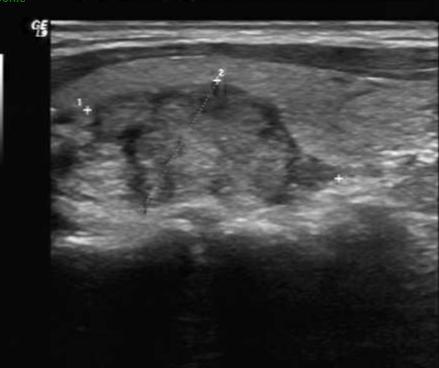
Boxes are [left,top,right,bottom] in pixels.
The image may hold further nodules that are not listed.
Neck ultrasound showing the thyroid, grey scale.
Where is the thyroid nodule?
At [85,79,342,225].
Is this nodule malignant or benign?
Biopsy showed a malignant nodule.